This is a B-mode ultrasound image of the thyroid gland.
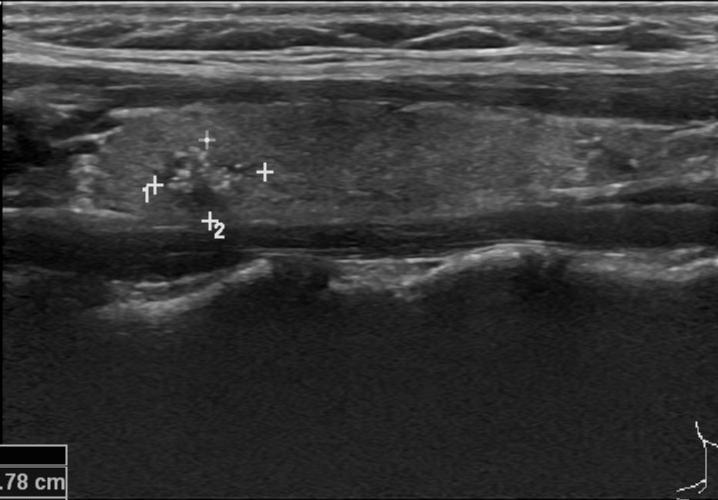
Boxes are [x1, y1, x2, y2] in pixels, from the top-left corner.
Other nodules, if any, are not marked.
Finding: A thyroid nodule occupies [159, 142, 253, 214].
Outcome: Malignant.